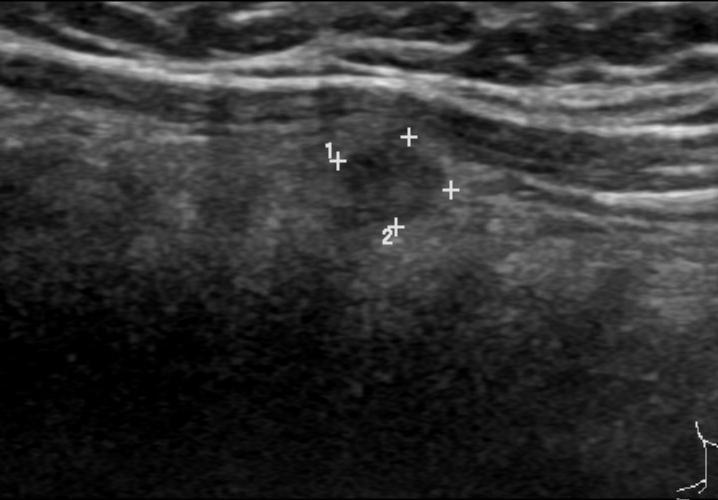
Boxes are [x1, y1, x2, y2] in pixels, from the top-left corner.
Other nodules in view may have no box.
Neck ultrasound showing the thyroid, grey scale.
A thyroid nodule occupies [340, 135, 446, 222]. It spans about a sixth of the image width. It was malignant on biopsy.